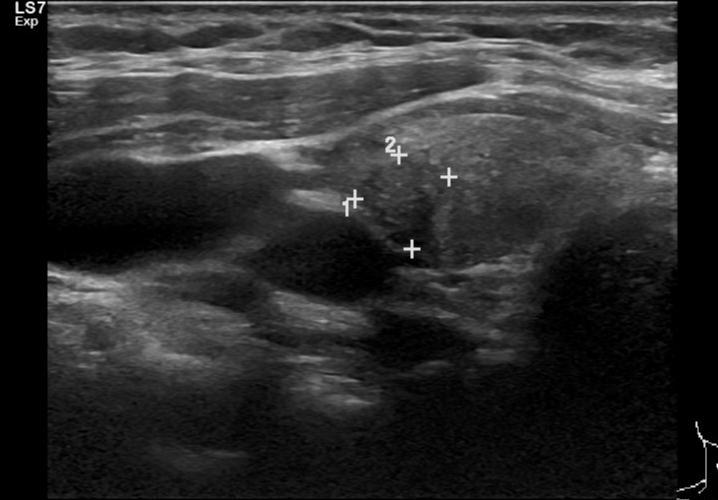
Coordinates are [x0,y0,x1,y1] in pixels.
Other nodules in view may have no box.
This is a B-mode ultrasound image of the thyroid gland.
{"nodules": [{"box": [362,154,441,242]}], "biopsy": "malignant"}